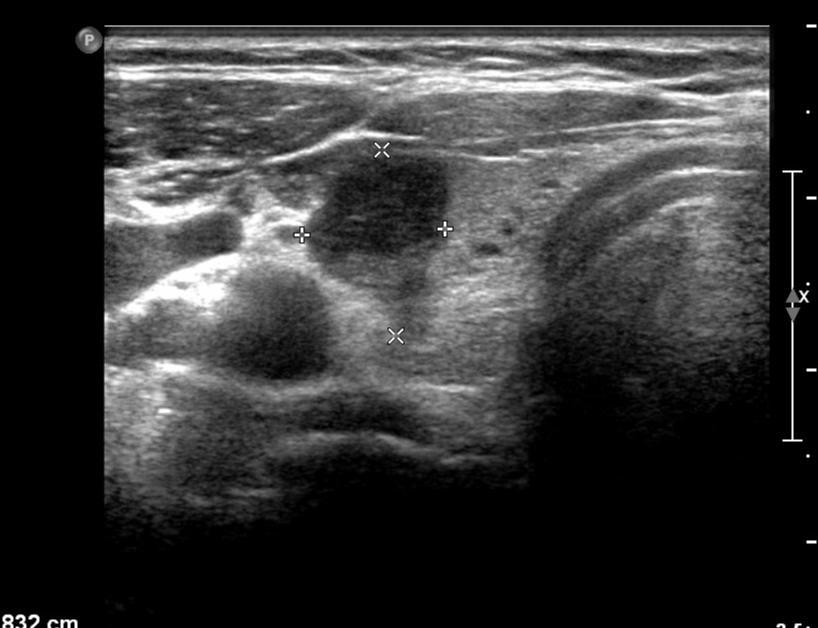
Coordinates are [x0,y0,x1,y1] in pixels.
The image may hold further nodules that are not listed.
Still image from a thyroid ultrasound examination.
A nodule lies at [306,154,451,332]. Malignant on biopsy.